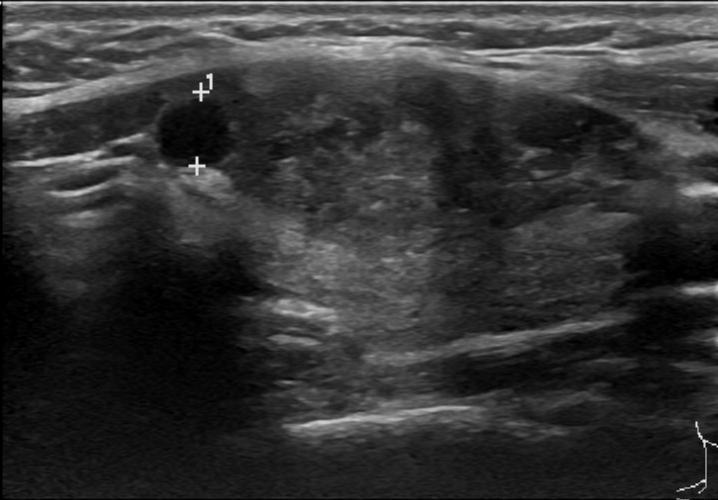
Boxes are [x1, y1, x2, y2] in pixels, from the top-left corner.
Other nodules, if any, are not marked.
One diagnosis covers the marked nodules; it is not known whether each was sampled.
B-mode ultrasound of the thyroid.
Location 1: [156, 93, 229, 160]
Location 2: [227, 71, 625, 266]
Diagnosis: malignant (for the image as a whole)